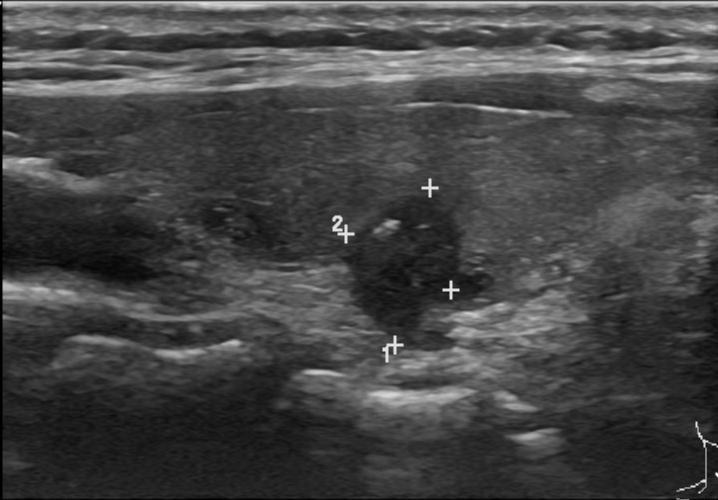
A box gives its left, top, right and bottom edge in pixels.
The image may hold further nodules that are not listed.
B-mode ultrasound of the thyroid.
{"nodules": [{"box": [346, 180, 456, 332]}], "biopsy": "malignant"}